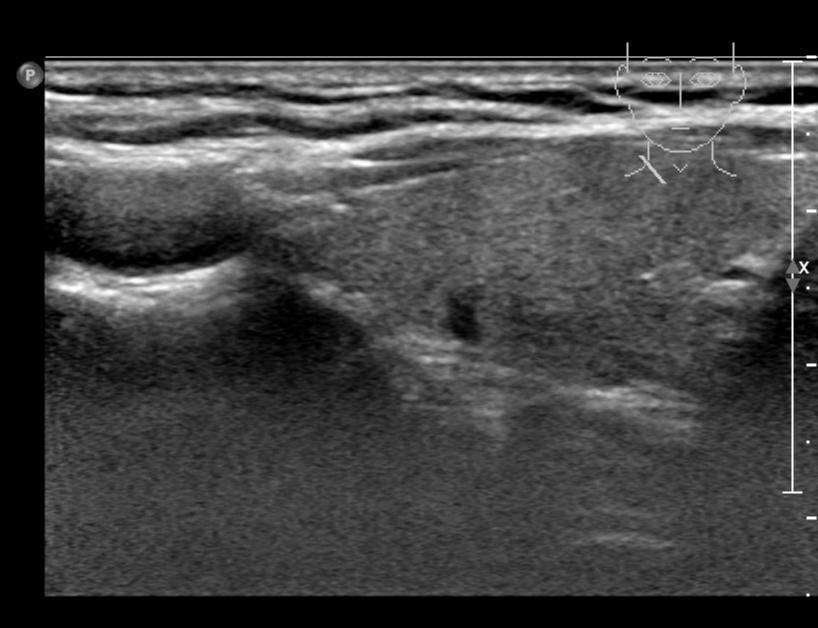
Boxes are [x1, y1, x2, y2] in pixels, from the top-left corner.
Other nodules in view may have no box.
Grey-scale thyroid ultrasound image.
Biopsy-proven malignant nodule at [433, 271, 486, 352]. It spans less than a tenth of the image width.